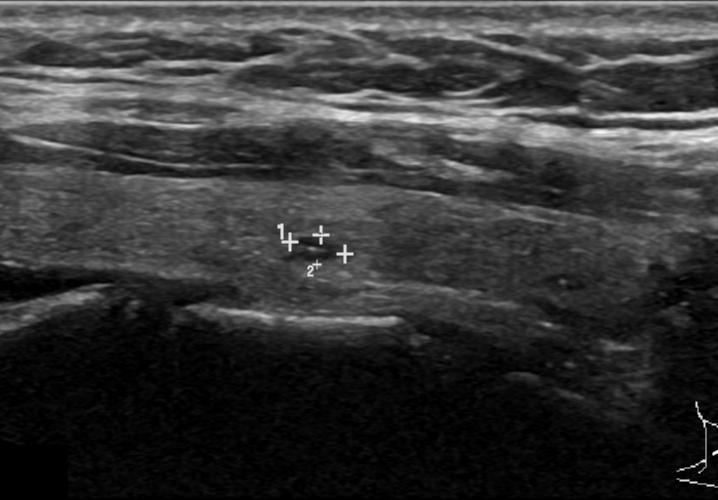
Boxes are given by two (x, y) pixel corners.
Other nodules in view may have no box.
Grey-scale thyroid ultrasound image.
A thyroid nodule occupies (290, 234)-(342, 270). Benign on biopsy.